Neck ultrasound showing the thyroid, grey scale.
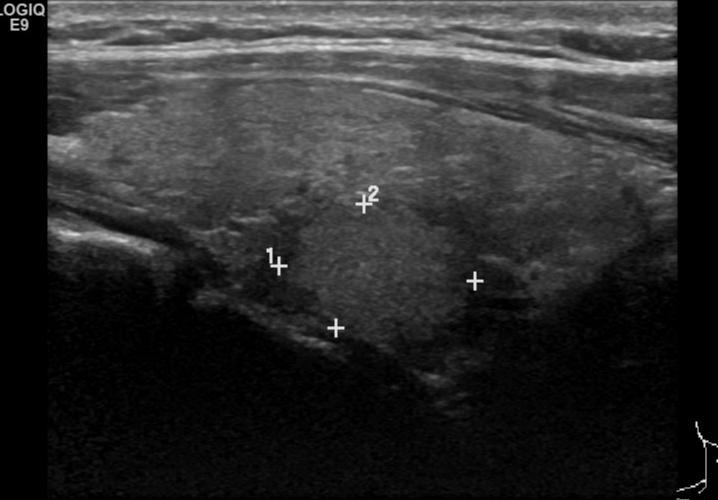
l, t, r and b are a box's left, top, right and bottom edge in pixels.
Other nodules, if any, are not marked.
Benign nodule (biopsy-confirmed): (l=271, t=193, r=471, b=324).